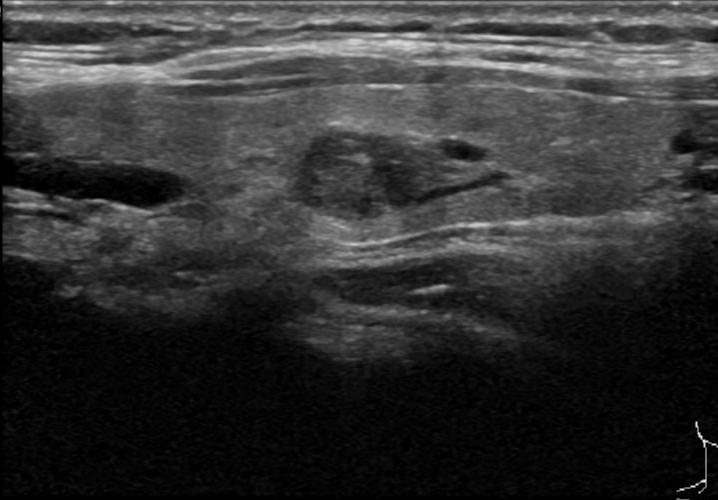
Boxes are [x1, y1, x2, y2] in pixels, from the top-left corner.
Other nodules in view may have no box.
B-mode ultrasound of the thyroid.
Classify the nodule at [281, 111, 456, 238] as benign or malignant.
It was malignant on biopsy.